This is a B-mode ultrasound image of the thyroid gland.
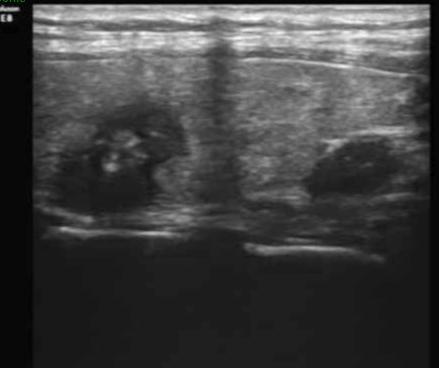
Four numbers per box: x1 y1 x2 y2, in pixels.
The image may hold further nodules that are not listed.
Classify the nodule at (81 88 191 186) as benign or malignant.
Biopsy showed a malignant nodule.